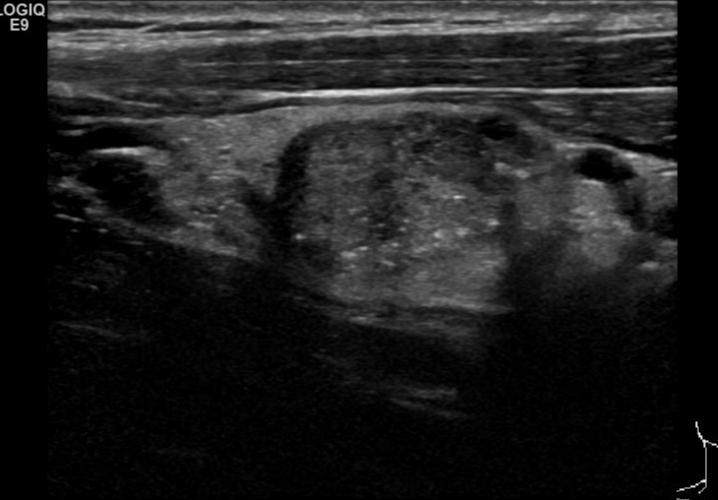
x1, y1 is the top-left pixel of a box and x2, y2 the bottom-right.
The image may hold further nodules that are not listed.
Still image from a thyroid ultrasound examination.
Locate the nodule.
(x1=259 y1=101 x2=562 y2=284)
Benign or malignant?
Malignant on biopsy.